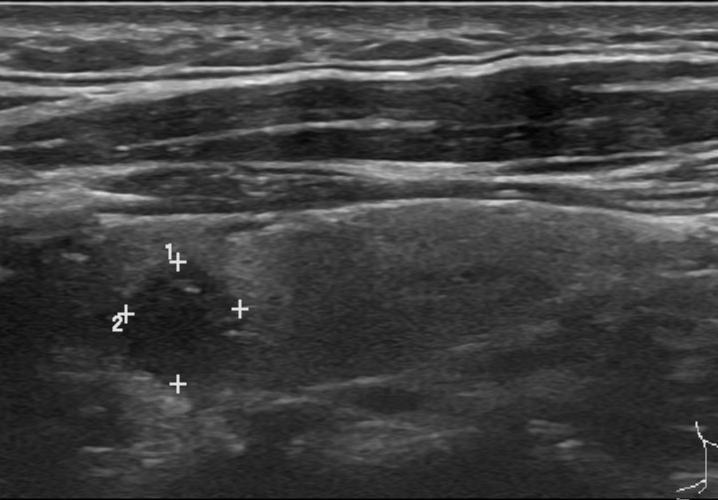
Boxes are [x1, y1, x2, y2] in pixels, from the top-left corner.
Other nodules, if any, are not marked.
B-mode thyroid ultrasound.
Ultrasound: A nodule lies at [118, 262, 236, 385].
Biopsy: Malignant.